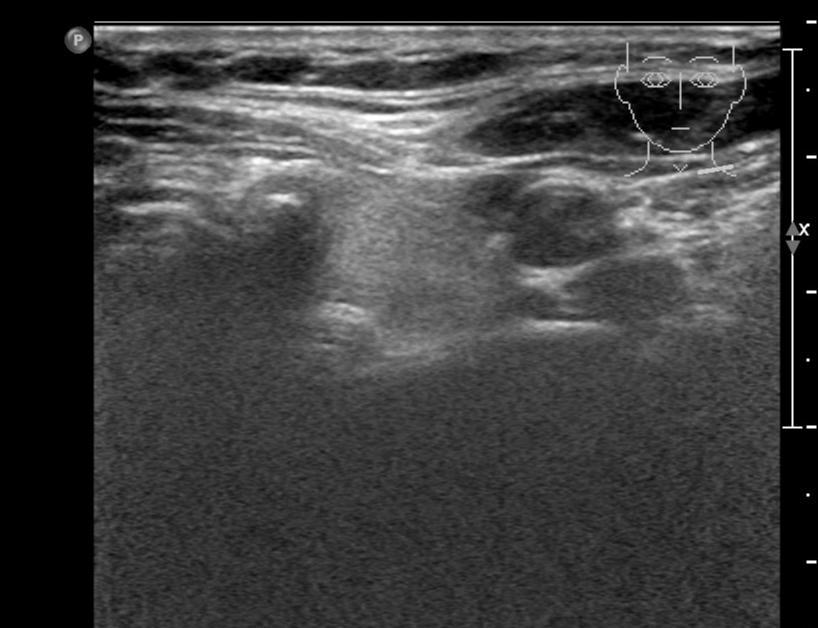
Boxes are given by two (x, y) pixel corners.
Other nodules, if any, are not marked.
Thyroid sonogram, B-mode.
FINDINGS
There is a thyroid nodule at (225, 169)-(338, 292).
BIOPSY
Malignant nodule.